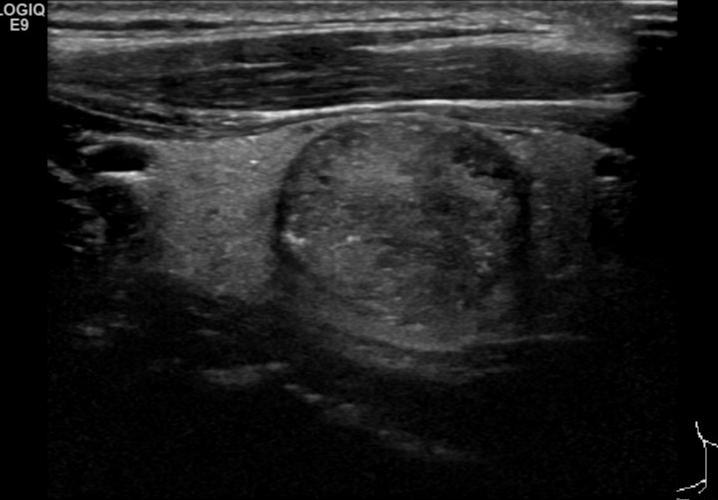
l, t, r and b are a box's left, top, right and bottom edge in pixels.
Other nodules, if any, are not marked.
Thyroid sonogram, B-mode.
Finding: Thyroid nodule at (l=271, t=109, r=543, b=339). Its width is about two fifths of the image's.
Outcome: Malignant nodule.